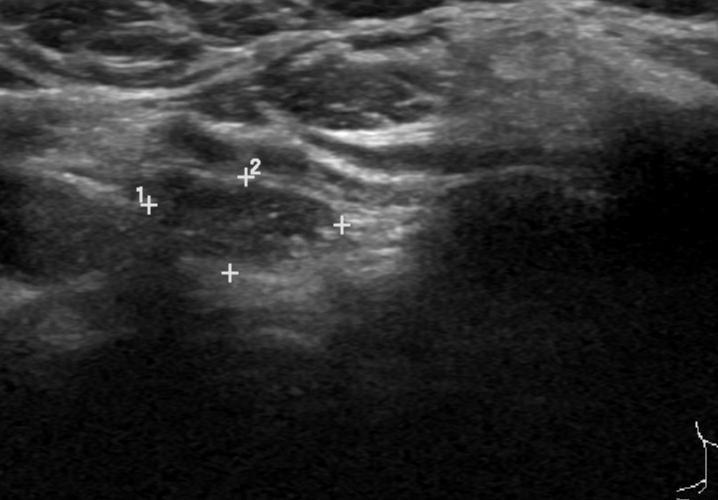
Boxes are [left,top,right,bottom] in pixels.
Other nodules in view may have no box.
B-mode thyroid ultrasound.
{"nodules": [{"box": [136,174,334,264]}], "biopsy": "benign"}